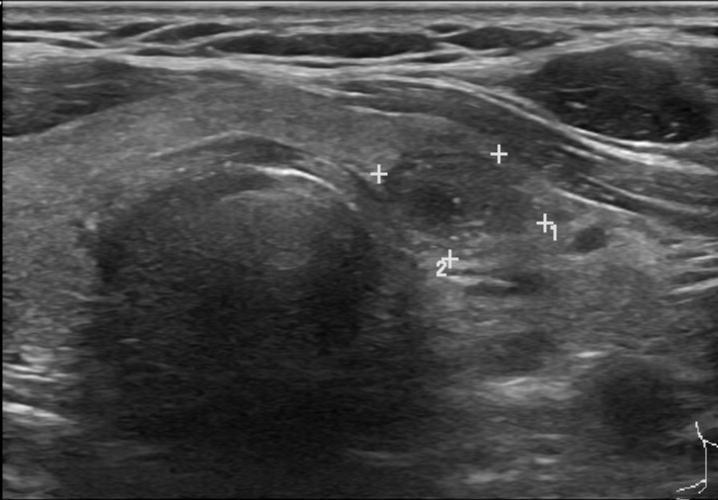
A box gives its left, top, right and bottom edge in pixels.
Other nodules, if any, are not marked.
Grey-scale thyroid ultrasound image.
Malignant nodule (biopsy-confirmed): [382, 138, 545, 254].